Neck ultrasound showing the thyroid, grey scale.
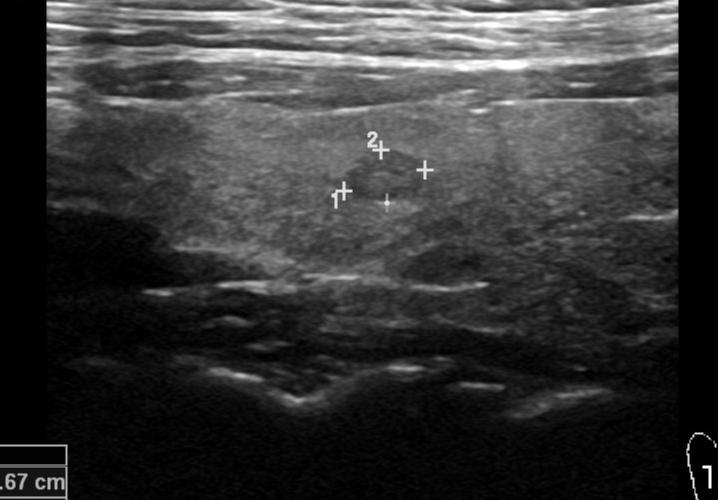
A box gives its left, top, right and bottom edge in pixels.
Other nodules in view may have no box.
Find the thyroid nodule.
At [345, 151, 420, 199].
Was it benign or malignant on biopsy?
Biopsy showed a benign nodule.